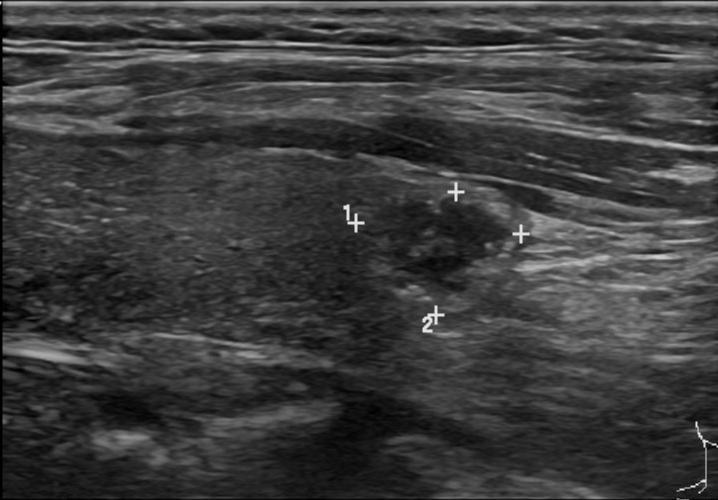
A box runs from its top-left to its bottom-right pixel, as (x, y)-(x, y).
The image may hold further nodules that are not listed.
Thyroid sonogram, B-mode.
Location: (363, 195)-(516, 297)
Pathology: malignant